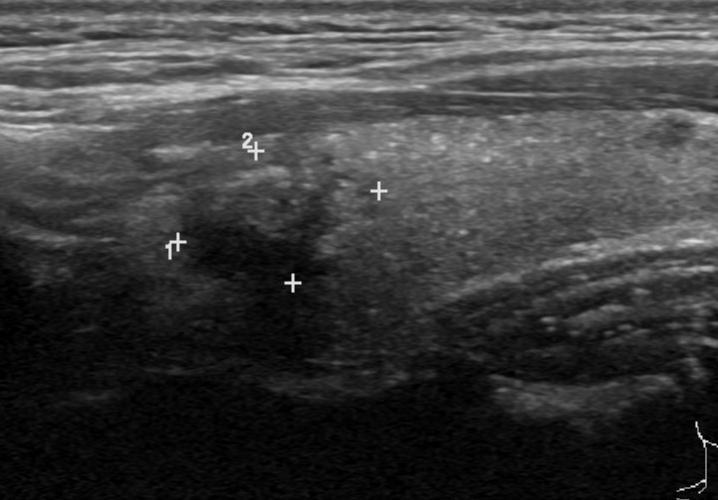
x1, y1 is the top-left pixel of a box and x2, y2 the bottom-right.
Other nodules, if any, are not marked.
Grey-scale thyroid ultrasound image.
Ultrasound: Thyroid nodule at (x1=177 y1=153 x2=353 y2=275). Its width is about a quarter of the image's.
Biopsy: Malignant.